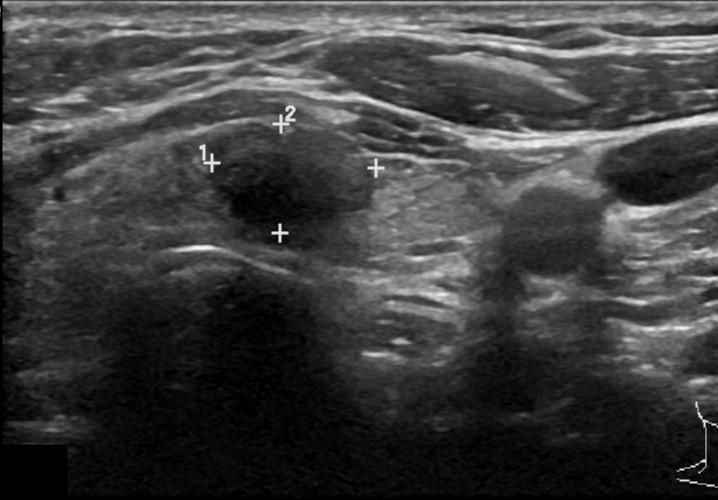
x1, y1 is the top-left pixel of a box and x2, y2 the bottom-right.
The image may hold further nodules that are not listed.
Neck ultrasound showing the thyroid, grey scale.
Findings: Thyroid nodule at (x1=205 y1=122 x2=372 y2=243).
Pathology: Benign nodule.